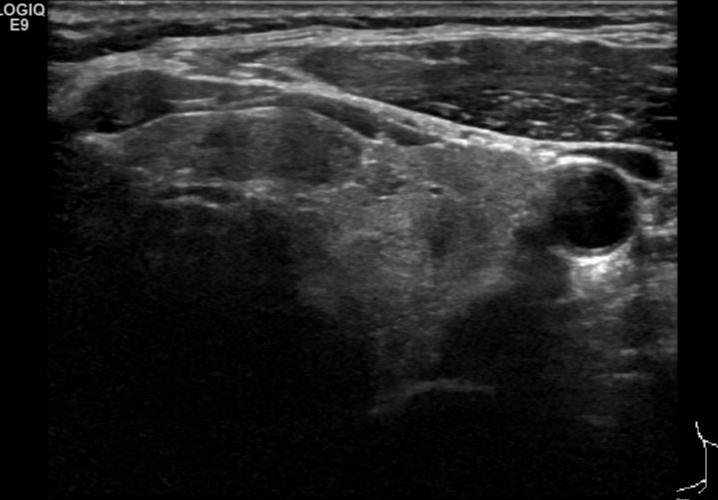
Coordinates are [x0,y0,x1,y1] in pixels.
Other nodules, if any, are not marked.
Grey-scale thyroid ultrasound image.
Findings: A thyroid nodule occupies [184,94,370,198].
Pathology: Benign.